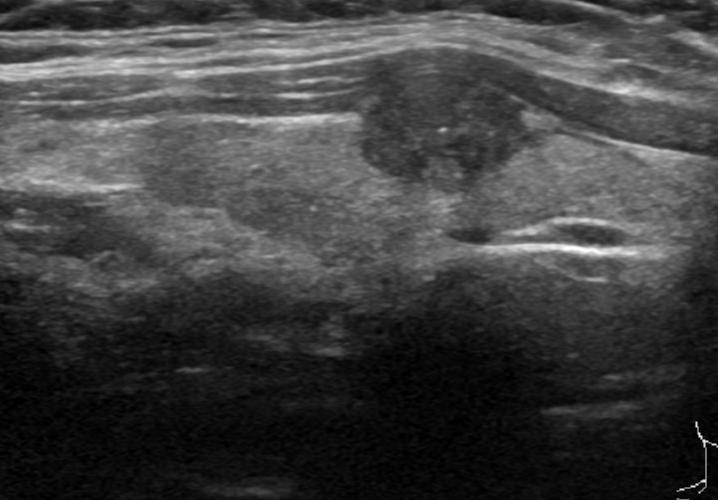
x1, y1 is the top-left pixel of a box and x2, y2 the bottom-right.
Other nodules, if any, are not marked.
Still image from a thyroid ultrasound examination.
A nodule lies at (x1=352 y1=53 x2=535 y2=198). Its width is about a quarter of the image's. It was malignant on biopsy.